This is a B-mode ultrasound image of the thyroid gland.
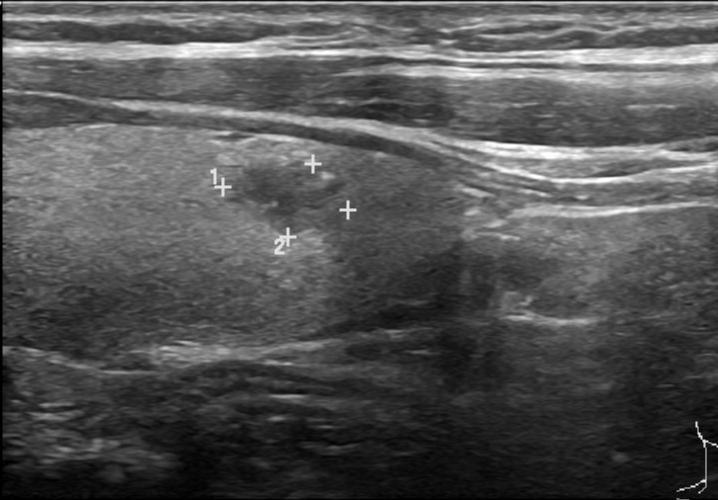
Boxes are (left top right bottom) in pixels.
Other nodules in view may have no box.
The nodule is at (224 150 349 233). The biopsy-confirmed diagnosis is malignant.